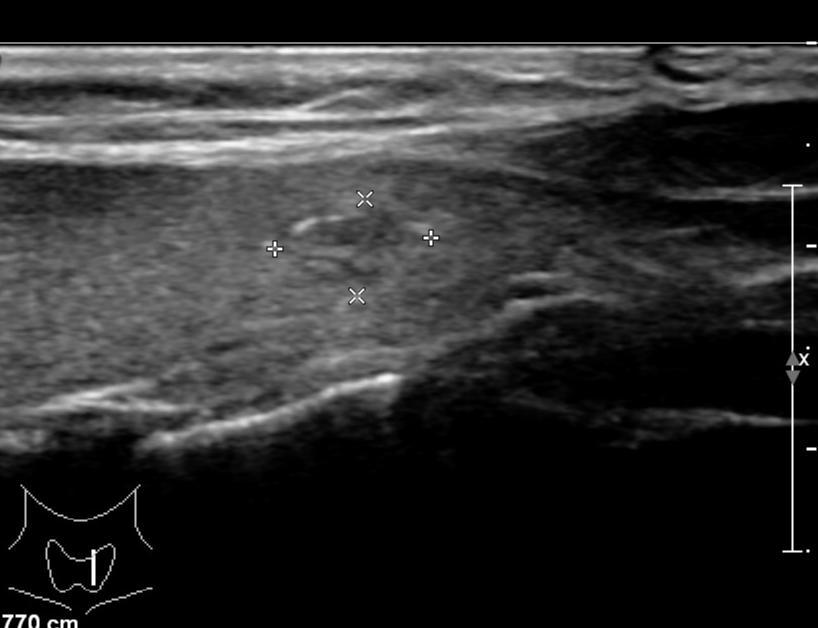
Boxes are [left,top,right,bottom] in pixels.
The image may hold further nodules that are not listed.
B-mode ultrasound of the thyroid.
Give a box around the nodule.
The nodule is at [285,204,428,289].
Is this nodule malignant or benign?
It was malignant on biopsy.